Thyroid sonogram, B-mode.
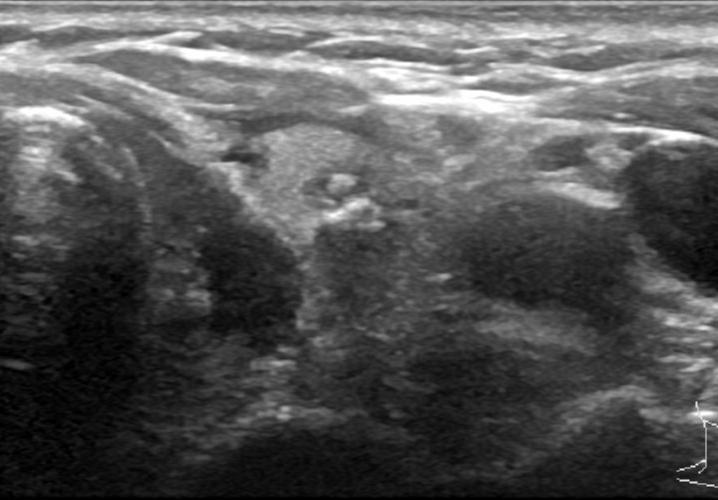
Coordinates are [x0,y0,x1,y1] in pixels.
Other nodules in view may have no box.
Ultrasound: A thyroid nodule occupies [293,164,416,283].
Biopsy: Malignant.